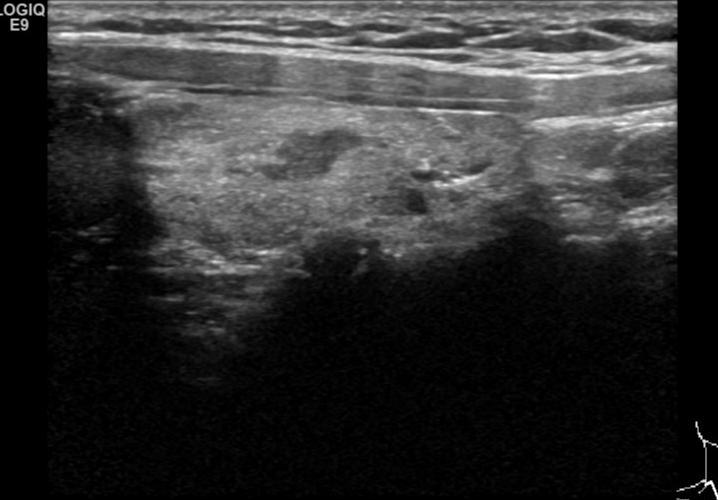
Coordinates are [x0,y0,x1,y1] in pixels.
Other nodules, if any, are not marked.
Still image from a thyroid ultrasound examination.
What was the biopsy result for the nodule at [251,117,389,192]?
Biopsy showed a malignant nodule.